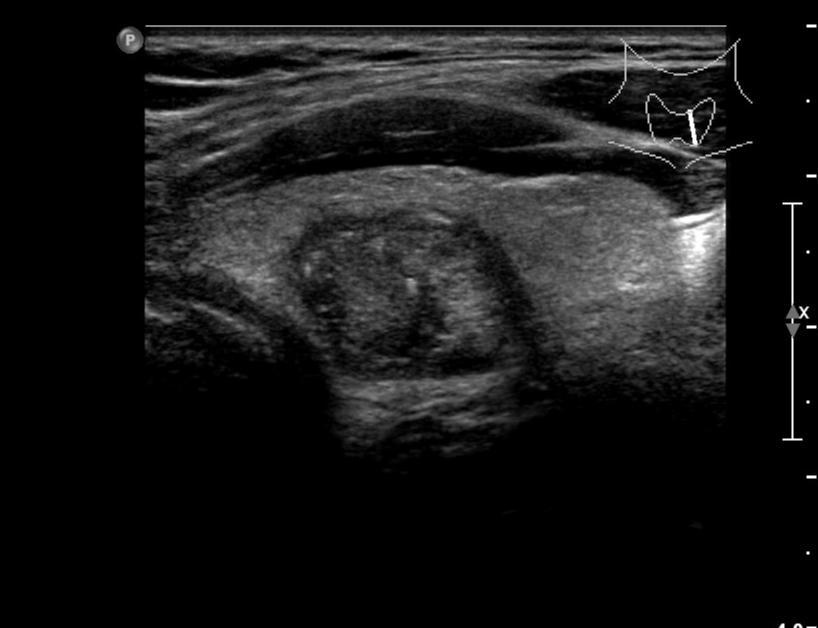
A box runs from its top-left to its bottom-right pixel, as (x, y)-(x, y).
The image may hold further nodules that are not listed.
This is a B-mode ultrasound image of the thyroid gland.
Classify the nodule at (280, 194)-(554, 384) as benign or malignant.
Malignant.